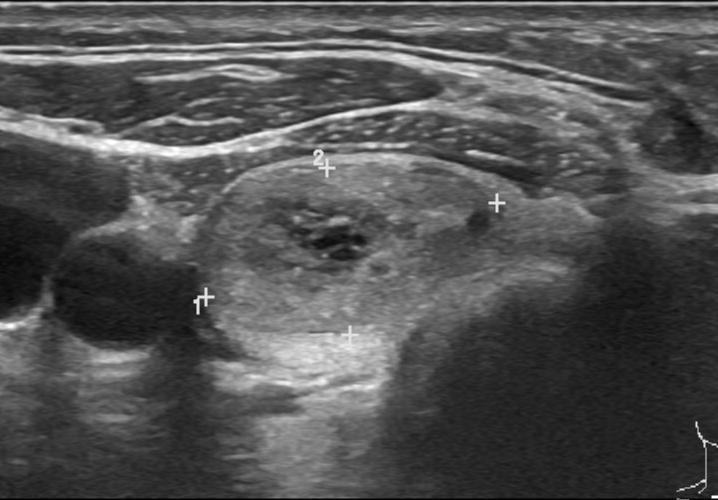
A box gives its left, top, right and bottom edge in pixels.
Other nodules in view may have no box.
B-mode thyroid ultrasound.
Findings: A nodule lies at [207, 169, 487, 321].
Pathology: Benign.